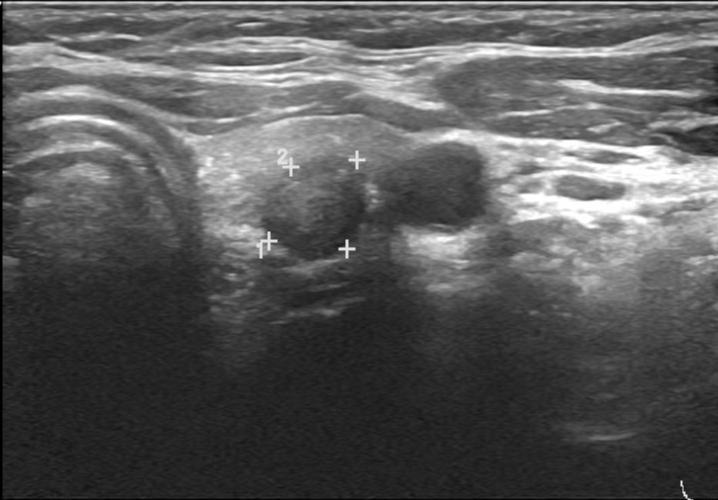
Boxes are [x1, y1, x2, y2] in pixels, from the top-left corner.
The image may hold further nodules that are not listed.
This is a B-mode ultrasound image of the thyroid gland.
FINDINGS
A nodule lies at [256, 160, 365, 262].
BIOPSY
Malignant nodule.